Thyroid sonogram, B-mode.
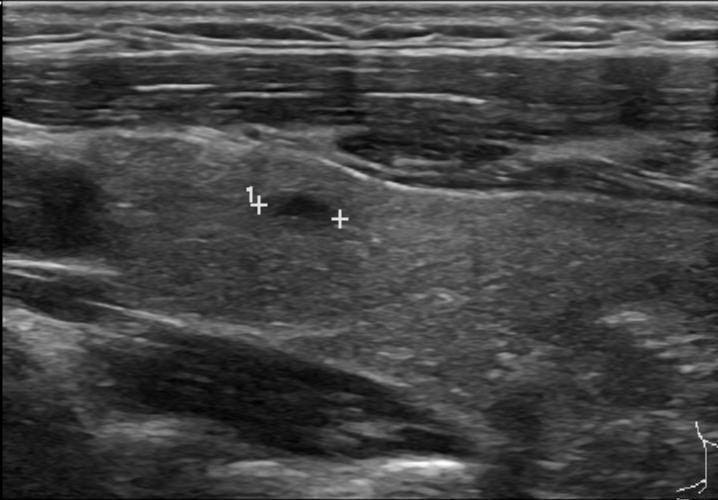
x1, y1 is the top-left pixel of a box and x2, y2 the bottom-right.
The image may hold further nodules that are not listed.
Finding: The nodule is at (x1=259 y1=180 x2=337 y2=235).
Outcome: Benign.